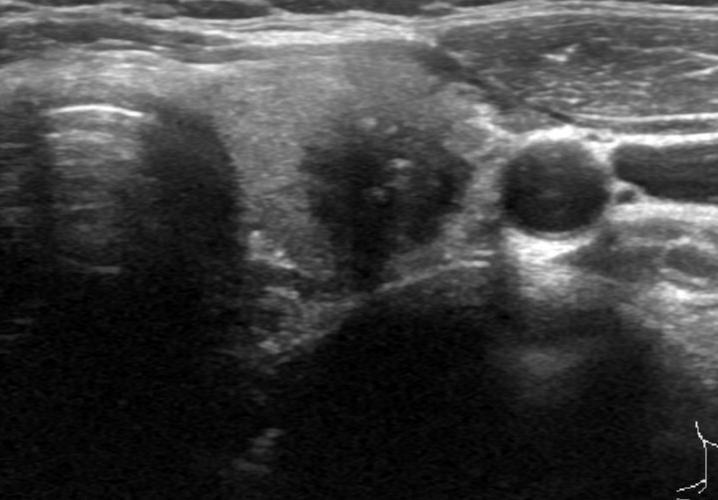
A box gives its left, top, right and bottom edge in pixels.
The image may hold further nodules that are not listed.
Neck ultrasound showing the thyroid, grey scale.
Finding: A thyroid nodule is seen at [289, 103, 486, 271].
Outcome: Malignant nodule.